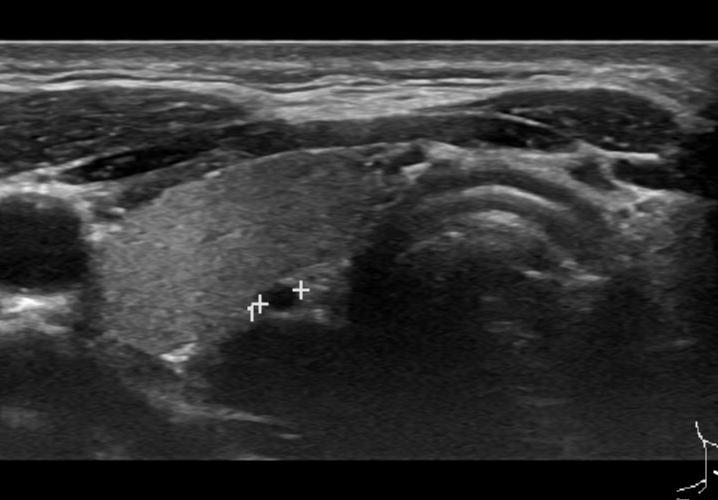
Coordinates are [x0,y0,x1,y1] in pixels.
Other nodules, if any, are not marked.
This is a B-mode ultrasound image of the thyroid gland.
Benign nodule (biopsy-confirmed): [262,278,298,318]. It spans less than a tenth of the image width.